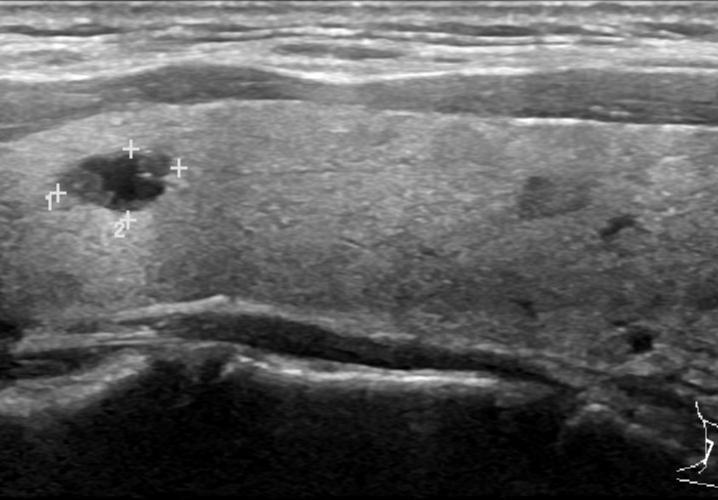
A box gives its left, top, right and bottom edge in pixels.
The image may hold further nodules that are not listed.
Ultrasound of the thyroid gland, two-dimensional grey-scale view.
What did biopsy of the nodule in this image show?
Benign on biopsy.
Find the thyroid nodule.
[60, 152, 177, 215]